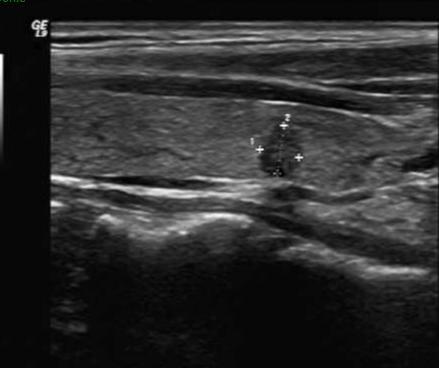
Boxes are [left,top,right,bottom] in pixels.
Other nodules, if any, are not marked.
Ultrasound of the thyroid gland, two-dimensional grey-scale view.
{"nodules": [{"box": [264,122,302,177]}], "biopsy": "malignant"}